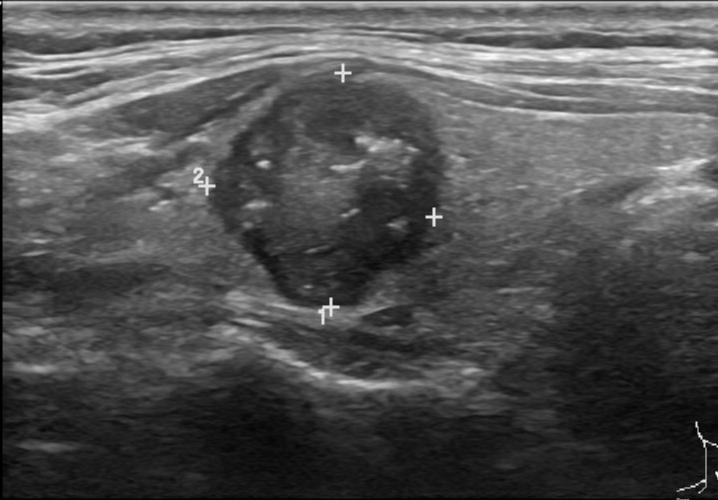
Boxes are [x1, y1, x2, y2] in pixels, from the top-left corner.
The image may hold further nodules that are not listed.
This is a B-mode ultrasound image of the thyroid gland.
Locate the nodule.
At [209, 73, 434, 304].
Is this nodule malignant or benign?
Malignant.